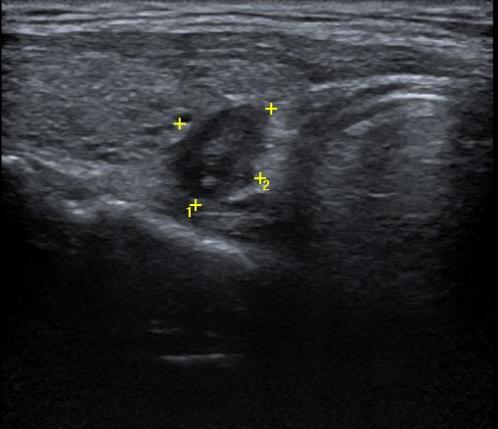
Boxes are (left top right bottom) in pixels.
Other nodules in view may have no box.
B-mode thyroid ultrasound.
biopsy: malignant
nodule box: (172 93 280 211)